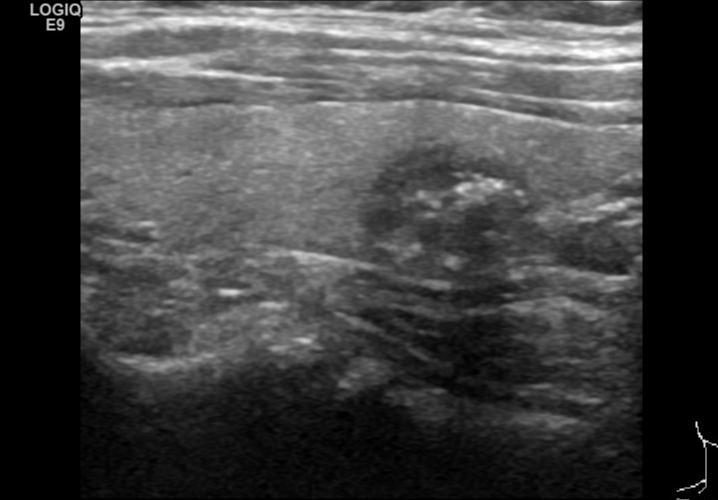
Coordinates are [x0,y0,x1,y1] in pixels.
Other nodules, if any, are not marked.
Neck ultrasound showing the thyroid, grey scale.
At [353,140,539,258] there is a thyroid nodule that proved malignant on biopsy.